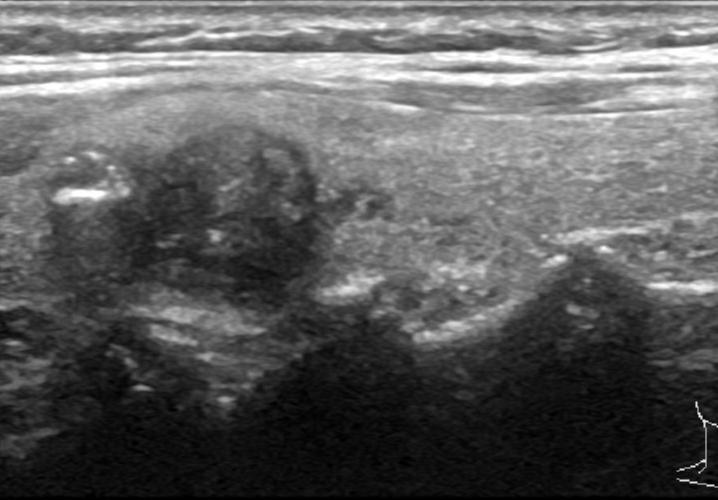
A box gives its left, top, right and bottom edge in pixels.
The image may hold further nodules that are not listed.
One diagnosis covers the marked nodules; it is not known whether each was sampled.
This is a B-mode ultrasound image of the thyroid gland.
There are two marked nodules: [44, 163, 139, 218]; [136, 114, 332, 319] (left to right). The diagnosis recorded for this image is malignant.